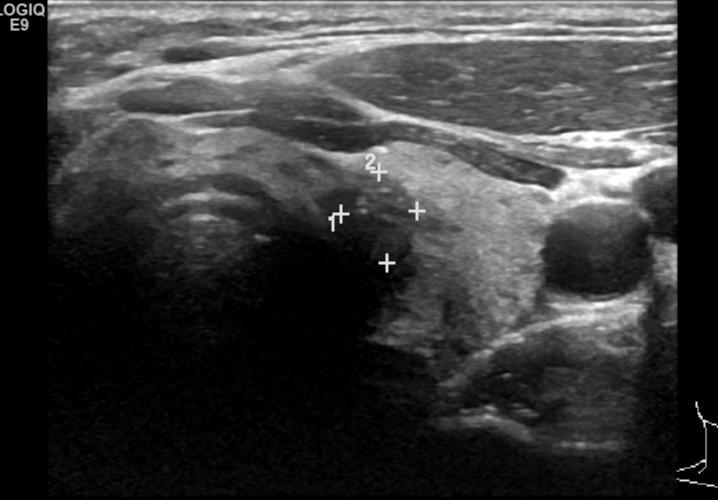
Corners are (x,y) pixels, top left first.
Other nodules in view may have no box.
Still image from a thyroid ultrasound examination.
At (349,172) to (412,252) there is a thyroid nodule that proved malignant on biopsy.